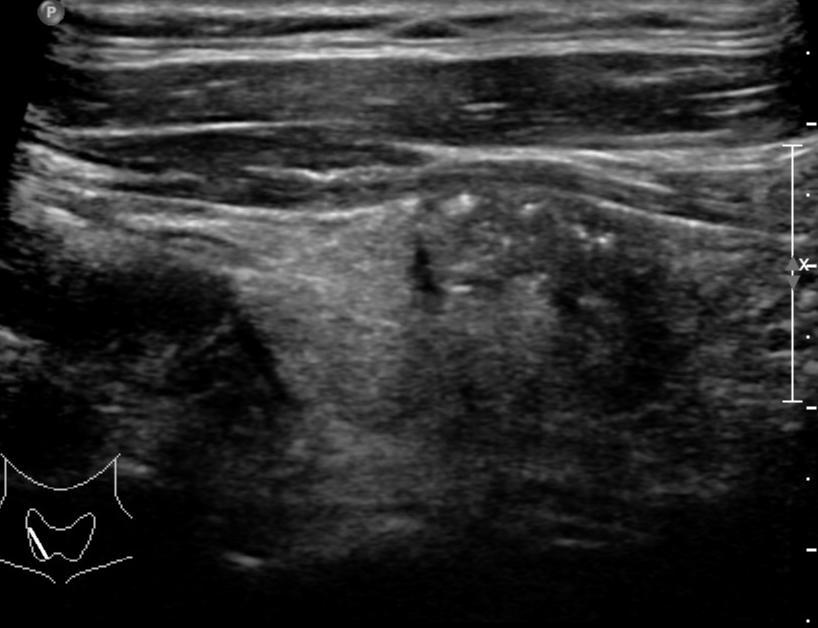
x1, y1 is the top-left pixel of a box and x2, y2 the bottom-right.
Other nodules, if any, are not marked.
B-mode ultrasound of the thyroid.
Ultrasound: Thyroid nodule at (x1=408 y1=173 x2=584 y2=311).
Biopsy: Malignant nodule.